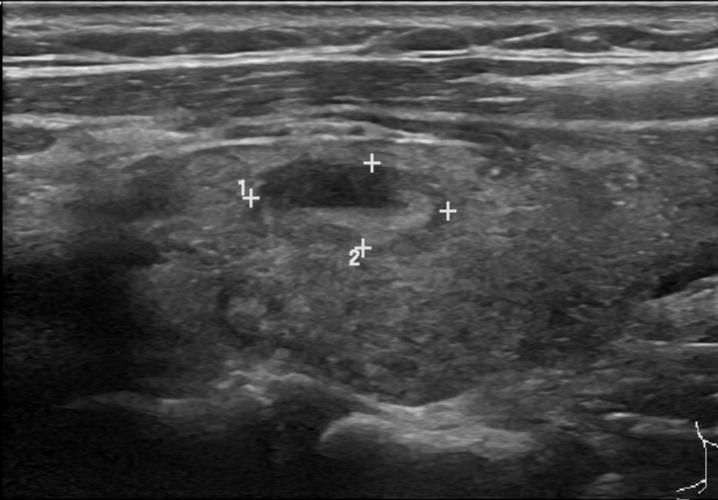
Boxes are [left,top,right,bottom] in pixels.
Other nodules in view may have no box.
Still image from a thyroid ultrasound examination.
Location: [255,161,448,250]
Pathology: benign